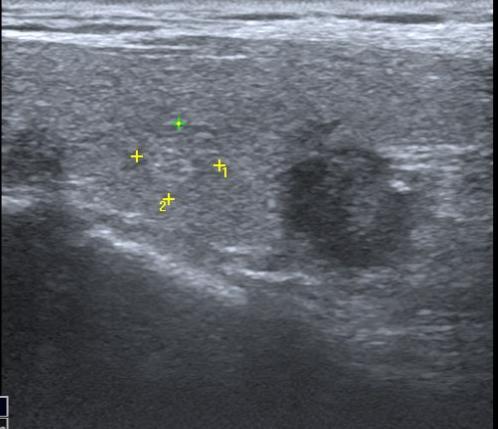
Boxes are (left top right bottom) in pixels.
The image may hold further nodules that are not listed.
Thyroid sonogram, B-mode.
A thyroid nodule is seen at (138 130 208 196). Malignant on biopsy.